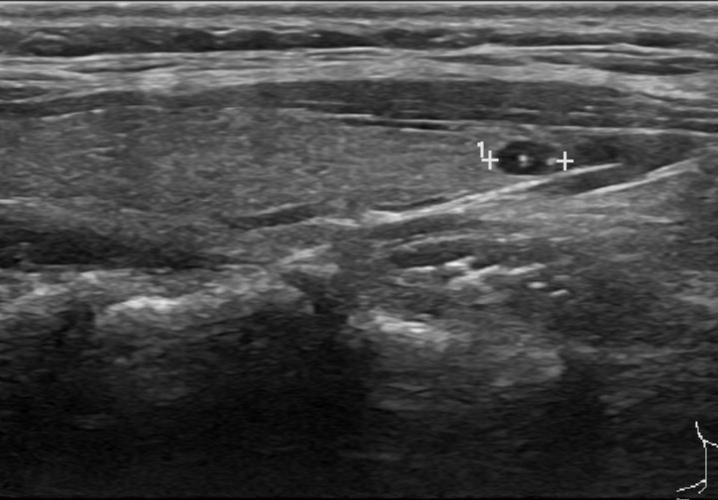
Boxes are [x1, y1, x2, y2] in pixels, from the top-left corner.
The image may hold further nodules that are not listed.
Thyroid sonogram, B-mode.
Biopsy-proven benign nodule at [495, 133, 558, 181]. It spans less than a tenth of the image width.